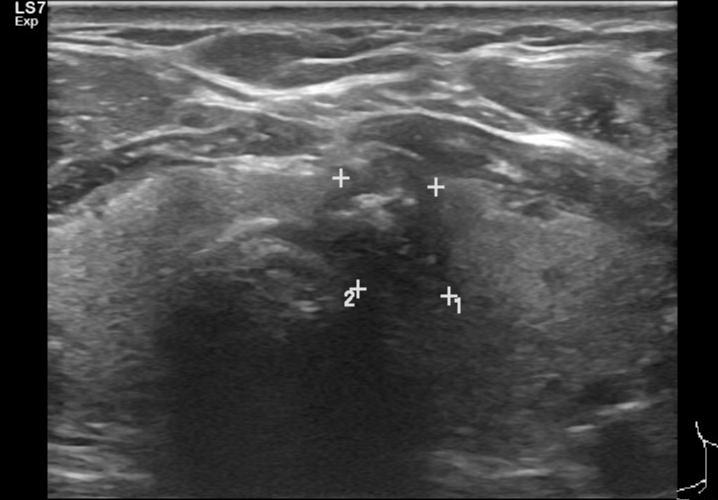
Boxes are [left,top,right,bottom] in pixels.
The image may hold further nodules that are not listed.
Thyroid sonogram, B-mode.
{"nodules": [{"box": [320,147,456,283]}], "biopsy": "malignant"}